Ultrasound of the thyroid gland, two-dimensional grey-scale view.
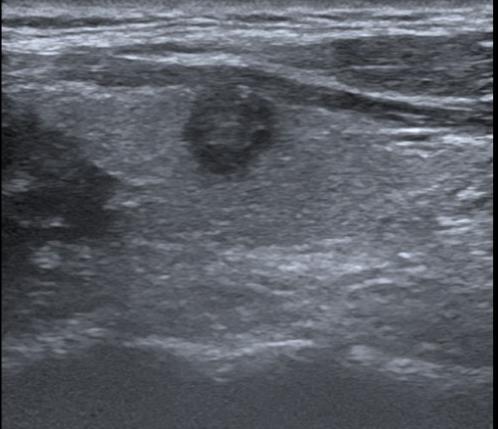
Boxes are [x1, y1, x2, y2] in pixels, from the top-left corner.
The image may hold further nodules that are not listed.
Malignant nodule (biopsy-confirmed): [177, 81, 282, 186].